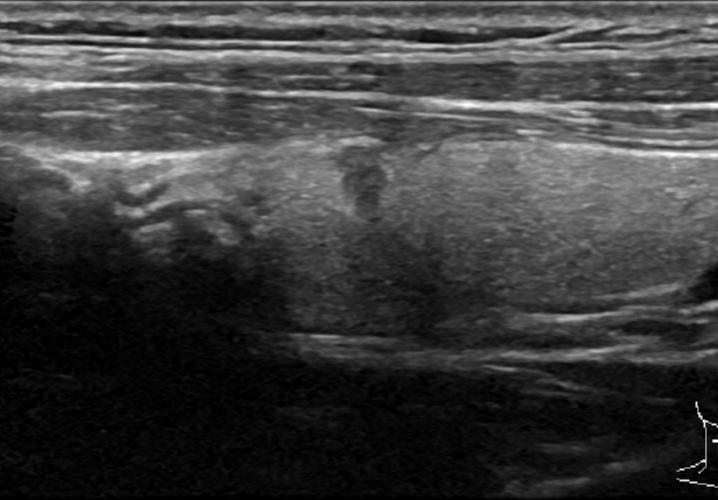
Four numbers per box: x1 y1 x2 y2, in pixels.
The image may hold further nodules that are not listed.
Neck ultrasound showing the thyroid, grey scale.
At (331 138 401 234) there is a thyroid nodule that proved malignant on biopsy.